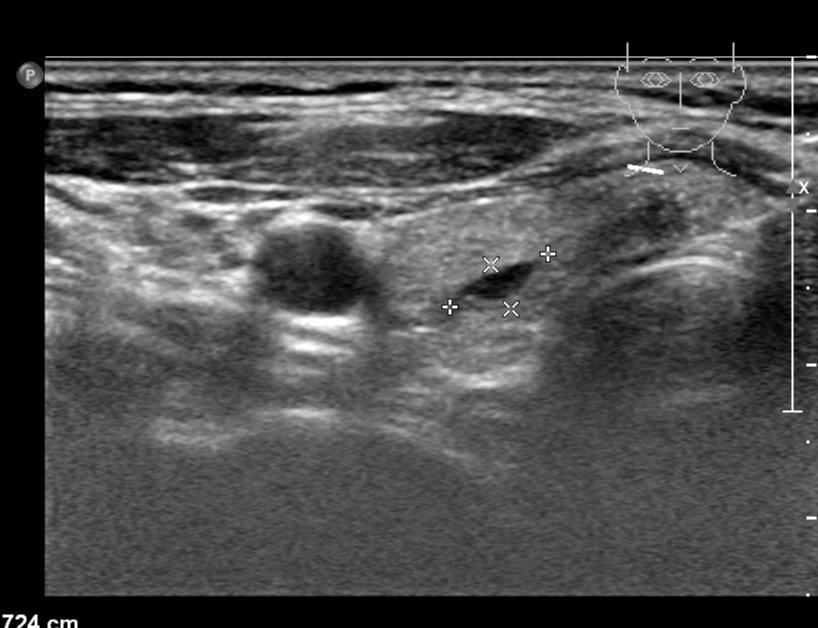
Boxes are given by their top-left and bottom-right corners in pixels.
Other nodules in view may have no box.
B-mode ultrasound of the thyroid.
At (453,264) to (546,303) there is a thyroid nodule that proved benign on biopsy. It spans about an eighth of the image width.